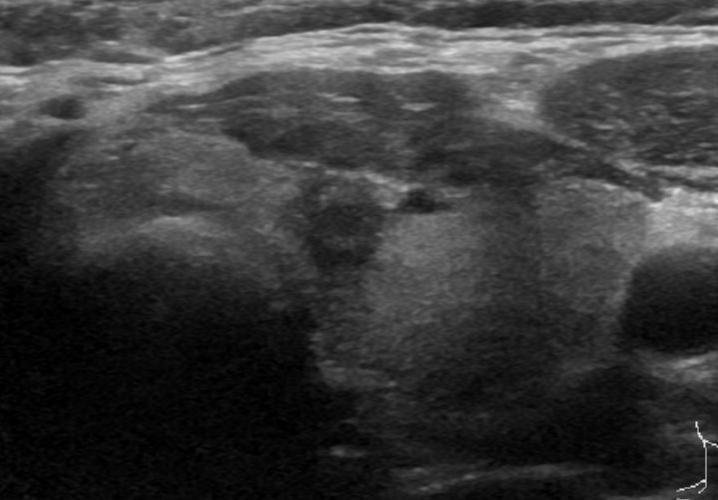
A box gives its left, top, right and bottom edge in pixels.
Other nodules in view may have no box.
Thyroid sonogram, B-mode.
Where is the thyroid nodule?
At [281, 162, 397, 284].
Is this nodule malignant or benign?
It was malignant on biopsy.